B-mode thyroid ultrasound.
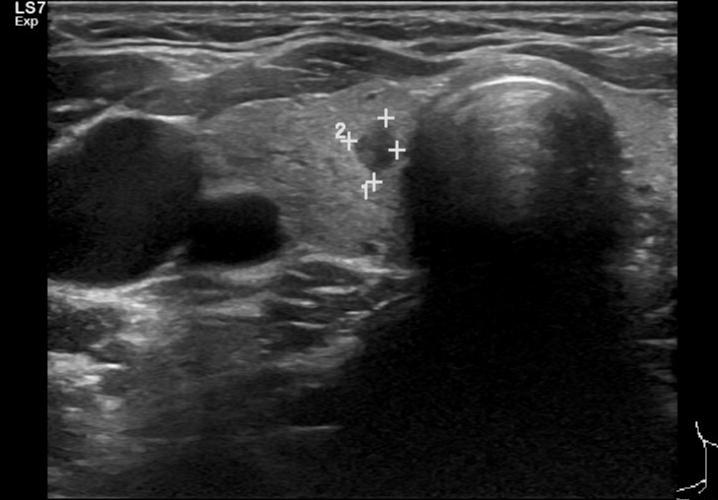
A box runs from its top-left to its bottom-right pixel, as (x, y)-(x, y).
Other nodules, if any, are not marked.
FINDINGS
There is a thyroid nodule at (353, 119)-(397, 178).
BIOPSY
Malignant.